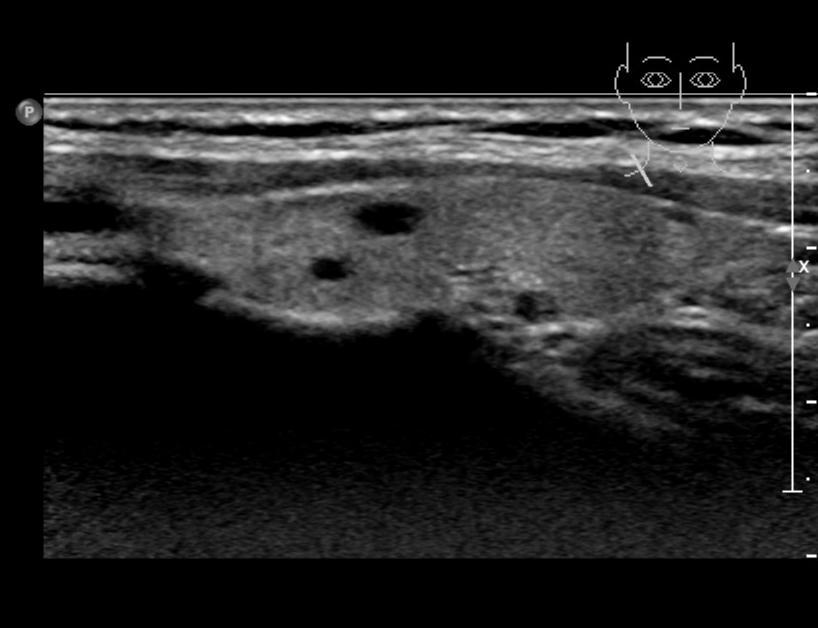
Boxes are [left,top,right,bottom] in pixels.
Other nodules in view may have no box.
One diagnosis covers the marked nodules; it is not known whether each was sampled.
Still image from a thyroid ultrasound examination.
Finding: There are two marked nodules: [306,248,358,291]; [346,194,436,238] (left to right).
Outcome: Benign (one diagnosis for the nodules together).